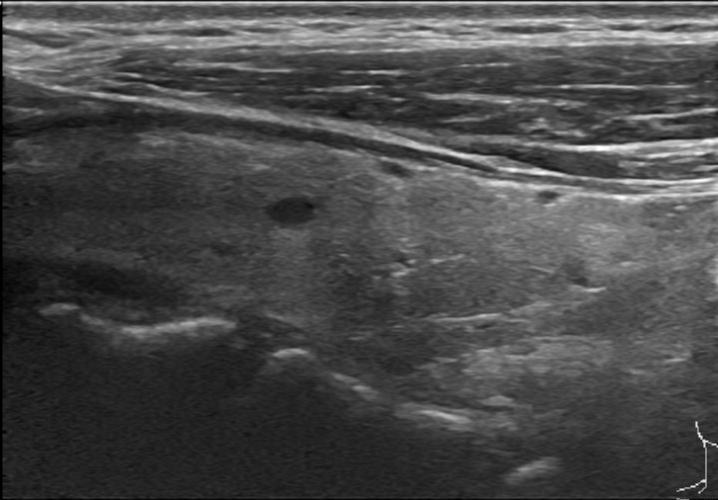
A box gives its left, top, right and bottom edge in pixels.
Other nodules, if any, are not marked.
Ultrasound of the thyroid gland, two-dimensional grey-scale view.
At [260, 187, 326, 234] there is a thyroid nodule that proved benign on biopsy.